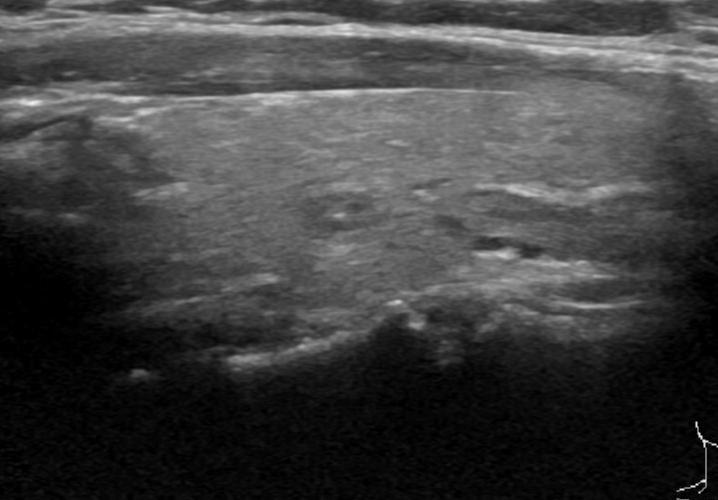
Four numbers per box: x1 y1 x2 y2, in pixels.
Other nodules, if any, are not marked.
Still image from a thyroid ultrasound examination.
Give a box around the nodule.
(296 180 400 243)
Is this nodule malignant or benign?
It was benign on biopsy.